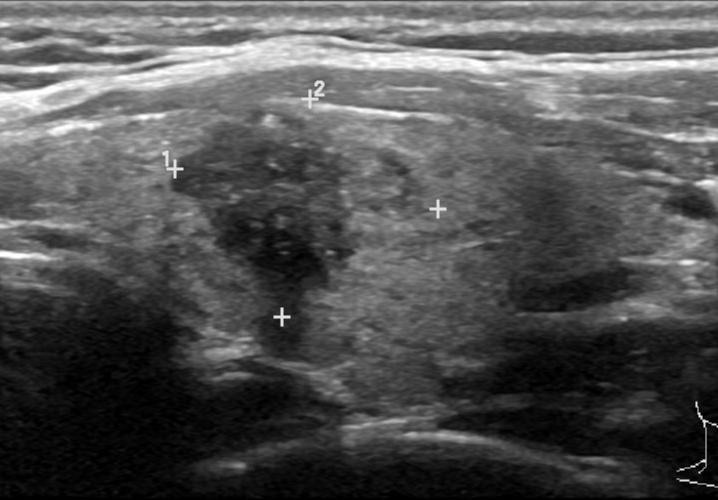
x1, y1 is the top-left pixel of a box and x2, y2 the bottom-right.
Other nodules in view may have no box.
B-mode thyroid ultrasound.
FINDINGS
A thyroid nodule occupies (x1=174 y1=107 x2=425 y2=308).
BIOPSY
Malignant.